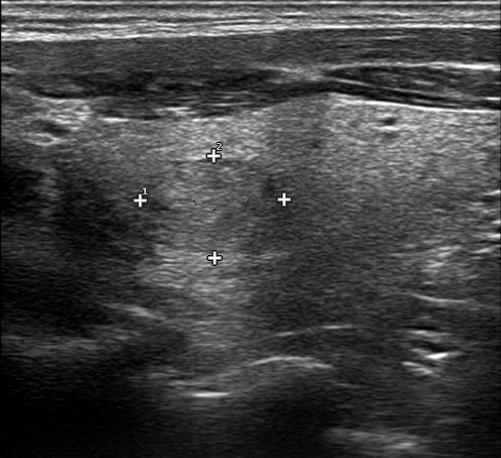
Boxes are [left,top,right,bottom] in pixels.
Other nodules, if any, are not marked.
Neck ultrasound showing the thyroid, grey scale.
{"nodules": [{"box": [145,153,282,246]}], "biopsy": "benign"}